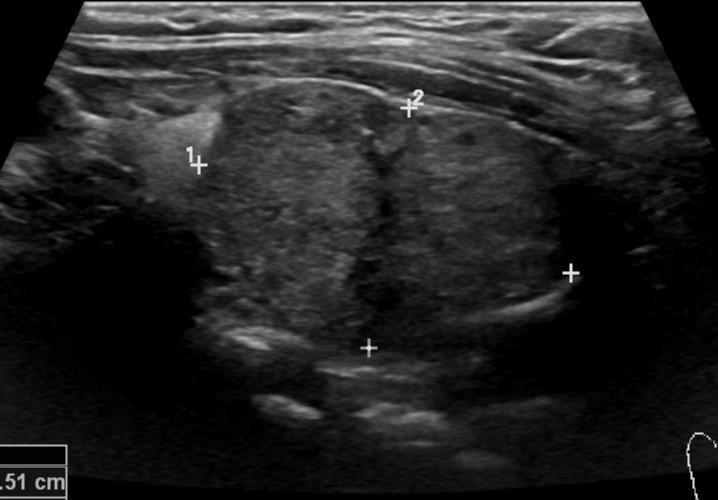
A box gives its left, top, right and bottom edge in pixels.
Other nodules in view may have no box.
Ultrasound of the thyroid gland, two-dimensional grey-scale view.
{"nodules": [{"box": [204, 79, 567, 337]}], "biopsy": "benign"}